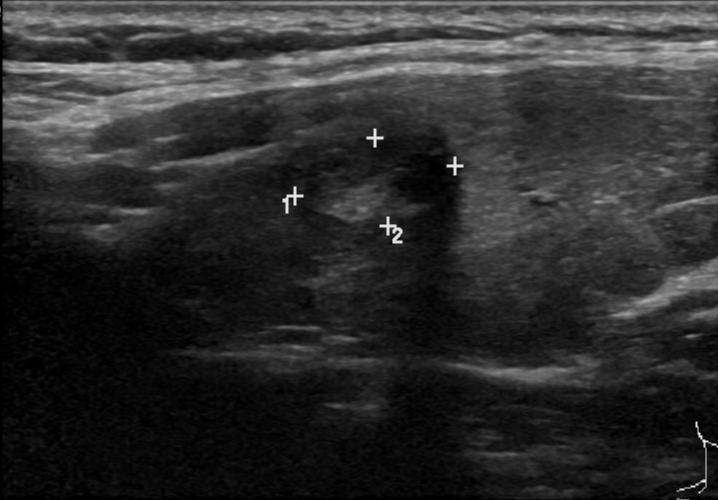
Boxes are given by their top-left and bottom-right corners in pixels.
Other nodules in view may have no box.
B-mode thyroid ultrasound.
Finding: A thyroid nodule occupies (294,147) to (442,227).
Outcome: Malignant nodule.